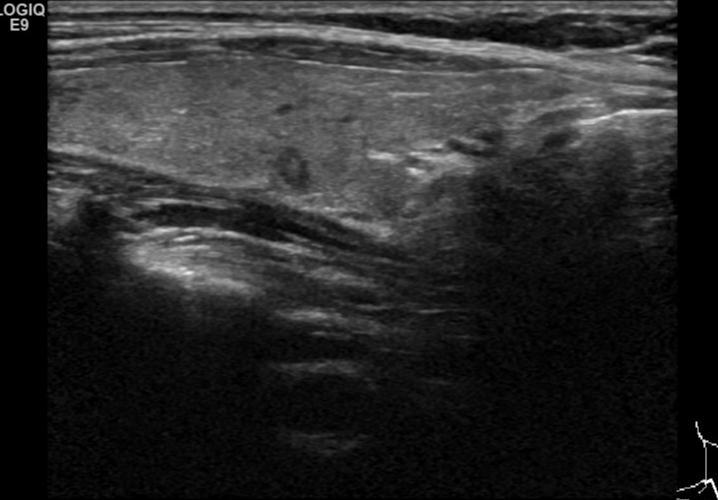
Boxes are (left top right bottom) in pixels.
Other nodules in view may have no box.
Ultrasound of the thyroid gland, two-dimensional grey-scale view.
Finding: A nodule lies at (267 140 315 194).
Outcome: Malignant nodule.